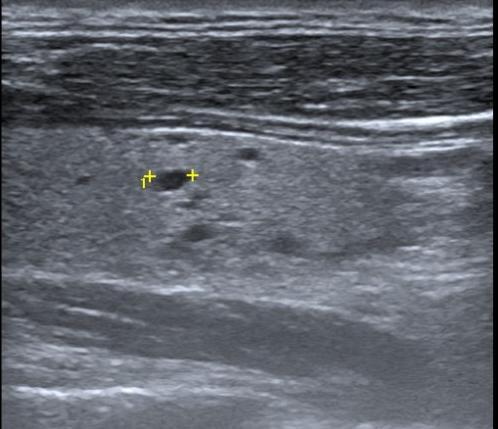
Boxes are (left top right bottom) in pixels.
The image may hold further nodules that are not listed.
B-mode thyroid ultrasound.
FINDINGS
Thyroid nodule at (149 163 194 200).
BIOPSY
Benign.